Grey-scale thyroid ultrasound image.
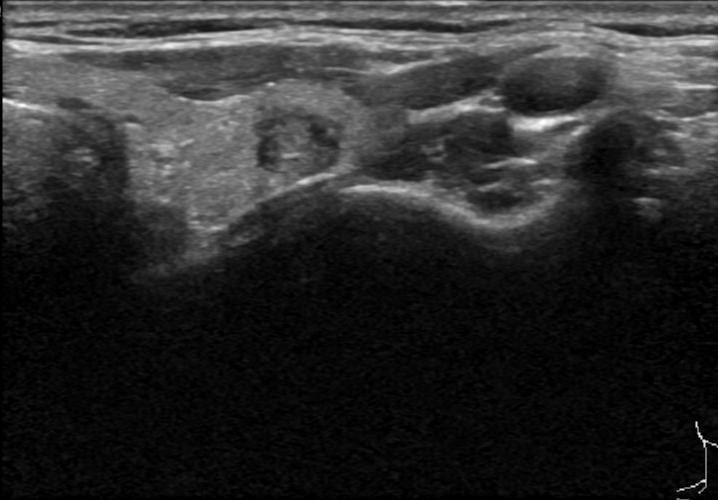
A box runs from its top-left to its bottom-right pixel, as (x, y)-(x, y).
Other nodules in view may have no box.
A thyroid nodule occupies (237, 101)-(364, 187). It was malignant on biopsy.